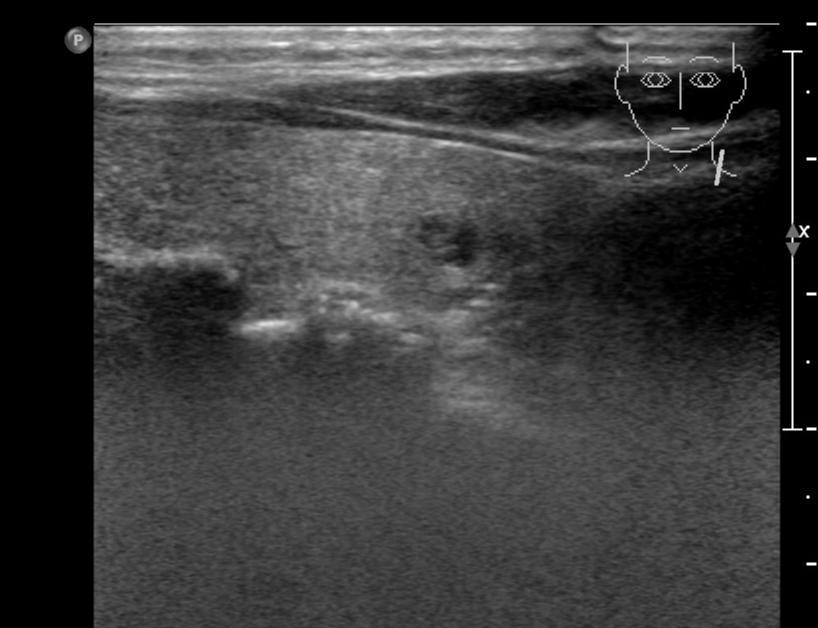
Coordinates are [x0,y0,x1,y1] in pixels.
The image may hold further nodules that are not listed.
Still image from a thyroid ultrasound examination.
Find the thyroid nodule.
At [408,201,496,279].
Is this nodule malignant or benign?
Benign.